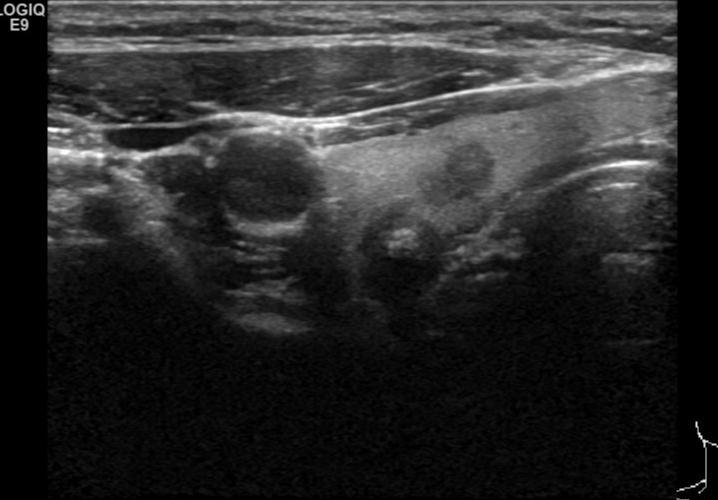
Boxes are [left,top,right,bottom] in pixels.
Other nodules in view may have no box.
Thyroid sonogram, B-mode.
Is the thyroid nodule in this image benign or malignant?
Biopsy showed a malignant nodule.
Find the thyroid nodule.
[407,130,504,224]